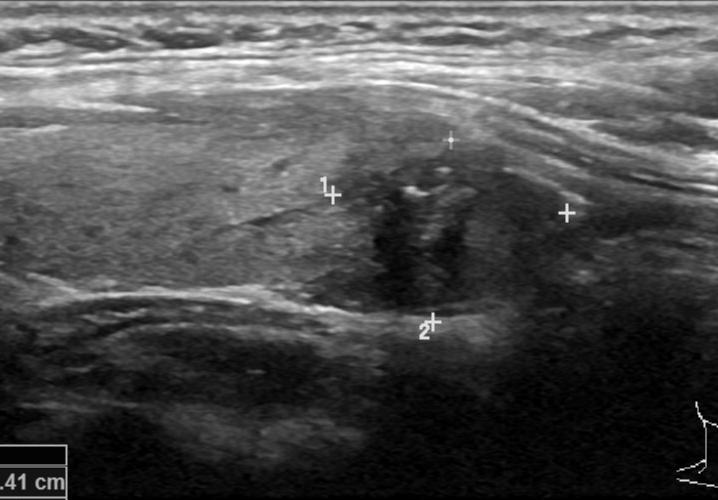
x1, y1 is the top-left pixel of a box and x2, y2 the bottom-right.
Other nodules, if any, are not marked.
This is a B-mode ultrasound image of the thyroid gland.
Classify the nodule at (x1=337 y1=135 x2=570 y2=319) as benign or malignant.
It was malignant on biopsy.